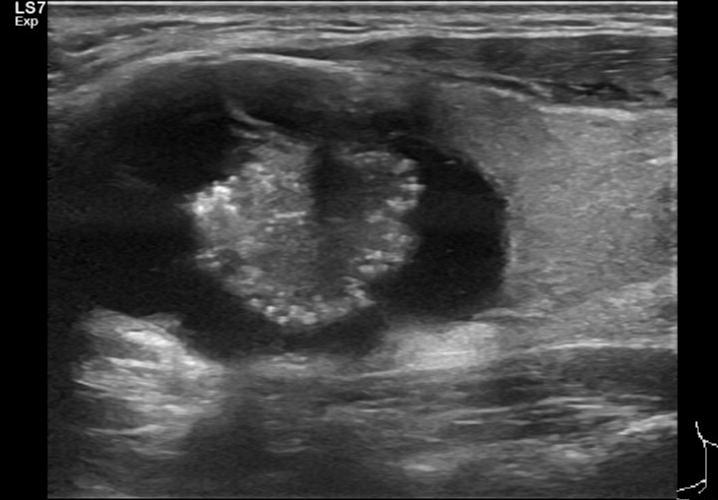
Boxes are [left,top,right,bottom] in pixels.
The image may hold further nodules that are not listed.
Grey-scale thyroid ultrasound image.
Location: [52,62,517,375]
Pathology: malignant